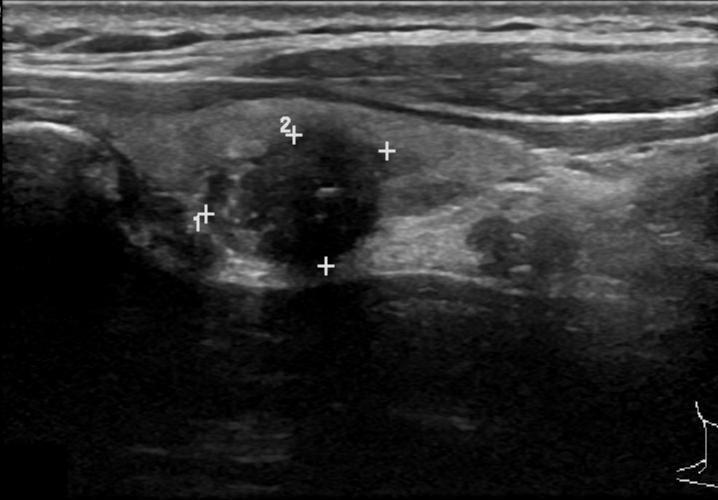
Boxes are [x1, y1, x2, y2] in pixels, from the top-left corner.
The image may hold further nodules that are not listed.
Ultrasound of the thyroid gland, two-dimensional grey-scale view.
At [207, 125, 394, 270] there is a thyroid nodule that proved malignant on biopsy.